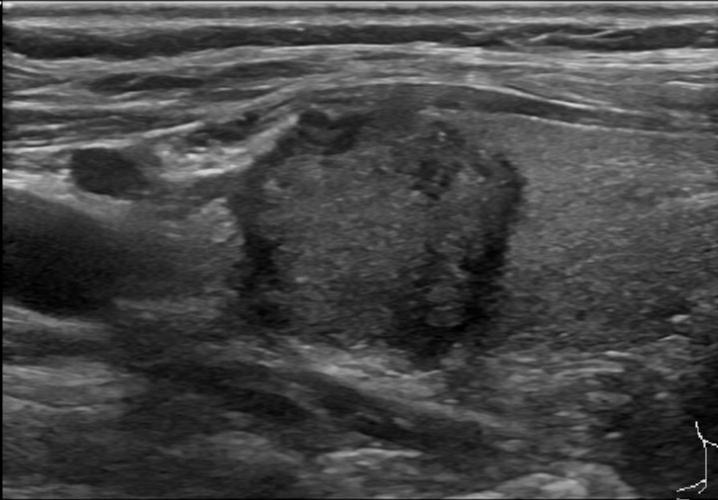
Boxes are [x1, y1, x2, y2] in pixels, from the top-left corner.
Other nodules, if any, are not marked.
B-mode thyroid ultrasound.
Finding: A nodule lies at [218, 100, 537, 379].
Outcome: Malignant.